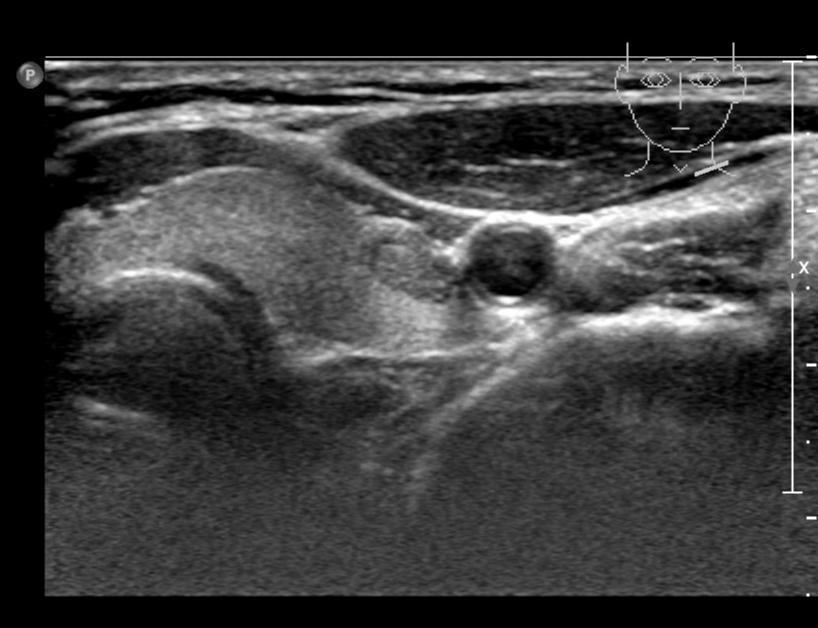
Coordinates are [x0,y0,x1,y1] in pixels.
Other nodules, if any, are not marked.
Grey-scale thyroid ultrasound image.
{"nodules": [{"box": [357,220,466,313]}], "biopsy": "malignant"}